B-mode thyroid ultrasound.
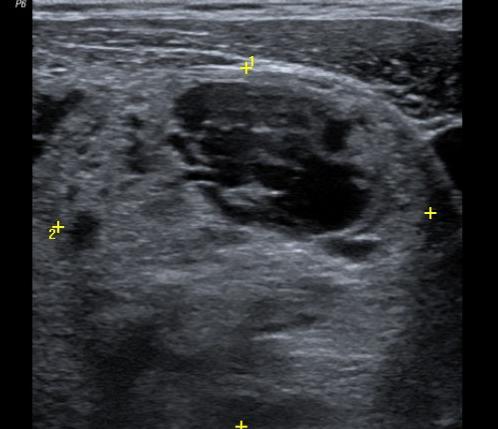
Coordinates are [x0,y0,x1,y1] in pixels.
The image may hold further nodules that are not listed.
{"nodules": [{"box": [57,66,419,420]}], "biopsy": "benign"}